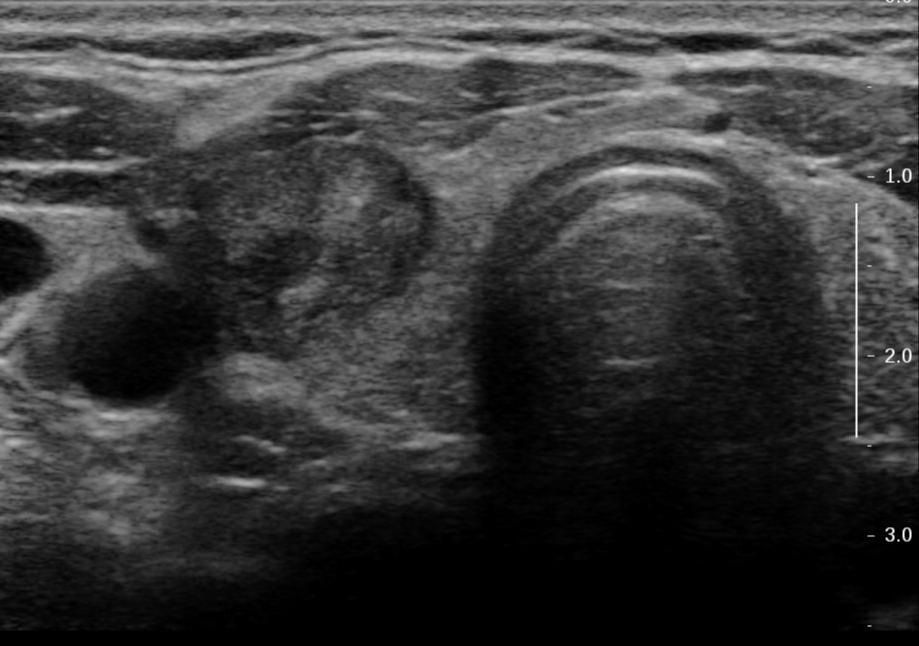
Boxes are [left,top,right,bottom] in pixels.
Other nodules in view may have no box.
Thyroid sonogram, B-mode.
A nodule lies at [129,121,452,353]. Its width is about a third of the image's. It was malignant on biopsy.